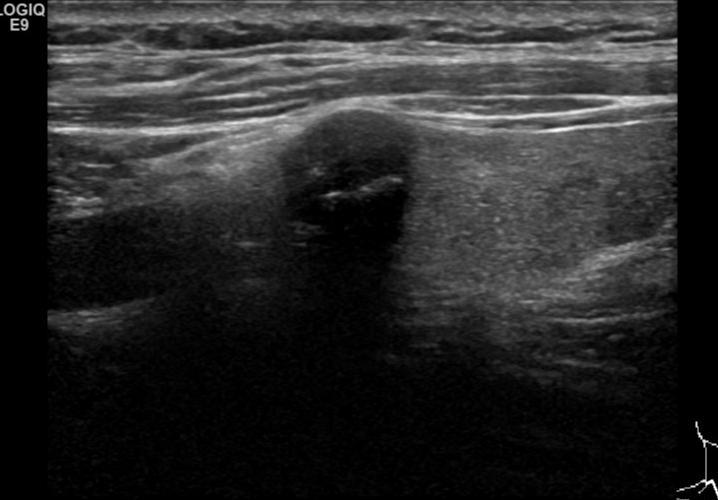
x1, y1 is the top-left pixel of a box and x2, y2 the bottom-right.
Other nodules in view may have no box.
Still image from a thyroid ultrasound examination.
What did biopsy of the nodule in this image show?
Malignant on biopsy.
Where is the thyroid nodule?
The nodule is at (x1=275 y1=98 x2=434 y2=223).